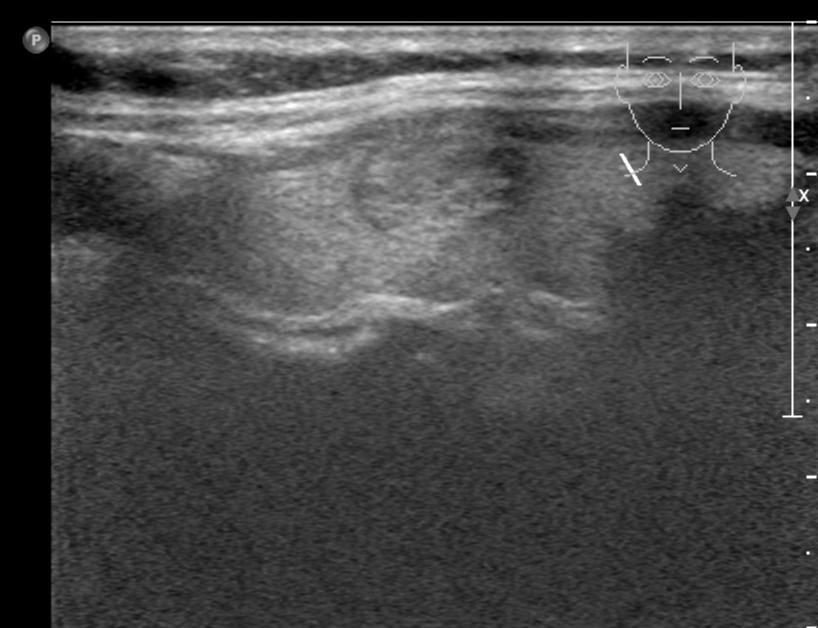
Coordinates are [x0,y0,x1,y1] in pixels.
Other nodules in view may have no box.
Still image from a thyroid ultrasound examination.
Ultrasound: A thyroid nodule occupies [344,116,541,255].
Biopsy: Benign.